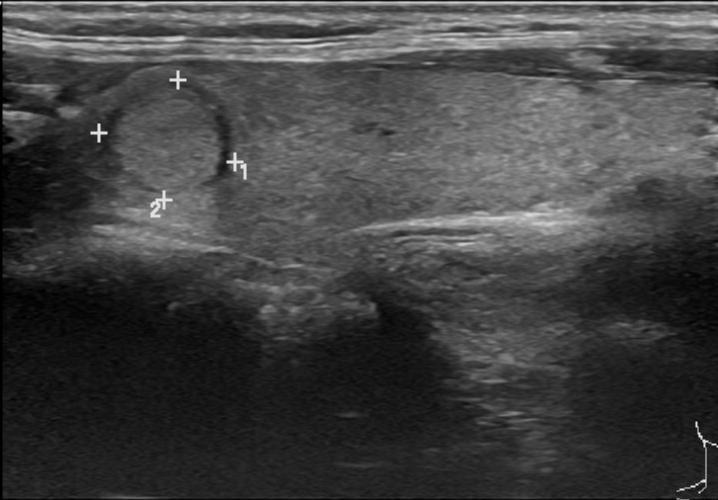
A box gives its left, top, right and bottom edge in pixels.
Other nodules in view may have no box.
B-mode thyroid ultrasound.
Findings: There is a thyroid nodule at [104, 81, 233, 194].
Pathology: Benign.